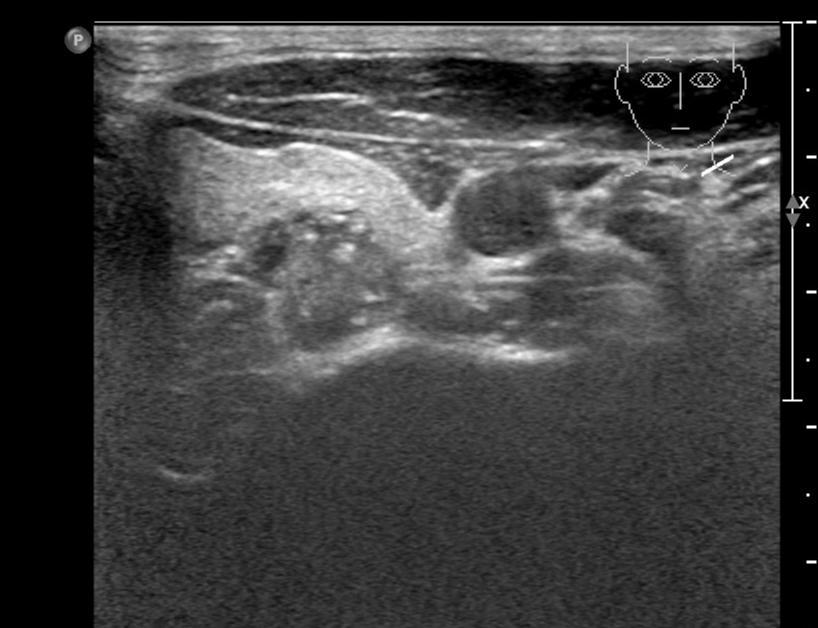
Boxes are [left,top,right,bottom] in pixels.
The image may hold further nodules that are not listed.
Still image from a thyroid ultrasound examination.
There is a thyroid nodule at [236,206,401,366]. Its width is about a fifth of the image's. Biopsy result: malignant.